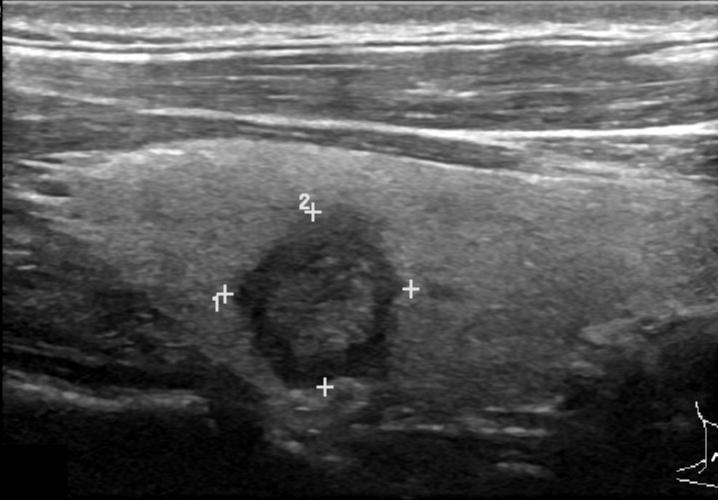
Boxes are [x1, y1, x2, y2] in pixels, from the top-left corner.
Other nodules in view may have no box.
Neck ultrasound showing the thyroid, grey scale.
A malignant thyroid nodule, confirmed by biopsy, at [230, 211, 403, 386].